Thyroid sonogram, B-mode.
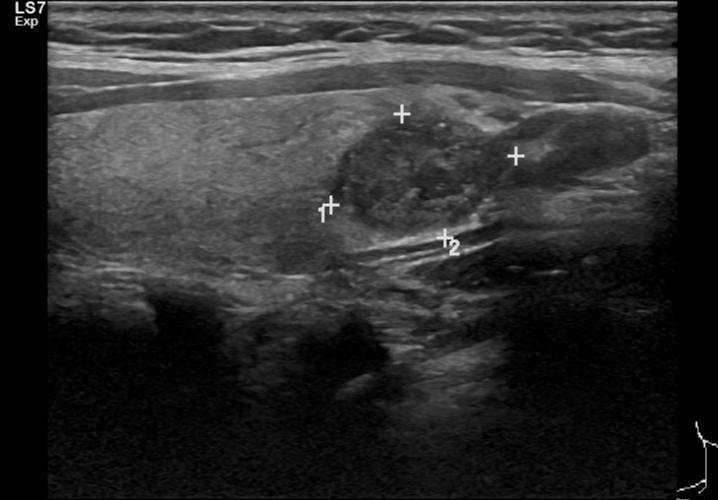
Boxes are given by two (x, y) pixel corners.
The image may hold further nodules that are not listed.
Thyroid nodule at (329, 125)-(506, 235). Biopsy confirmed a malignant nodule.